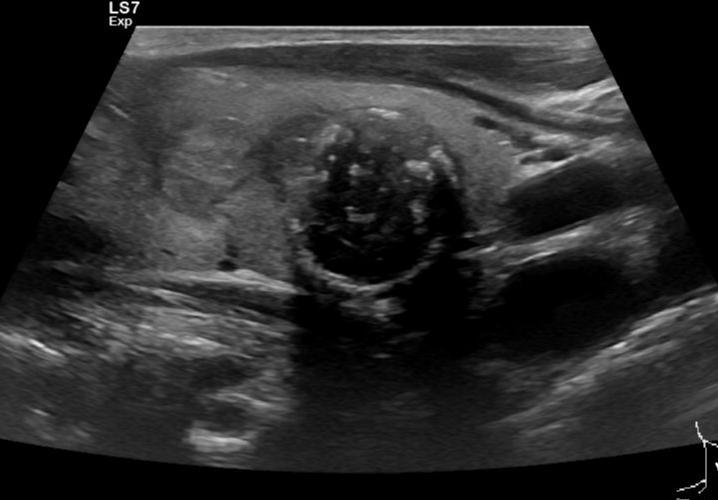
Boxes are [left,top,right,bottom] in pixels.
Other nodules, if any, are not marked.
Thyroid sonogram, B-mode.
There is a thyroid nodule at [243,94,465,301]. Its width is about a third of the image's. Biopsy result: malignant.